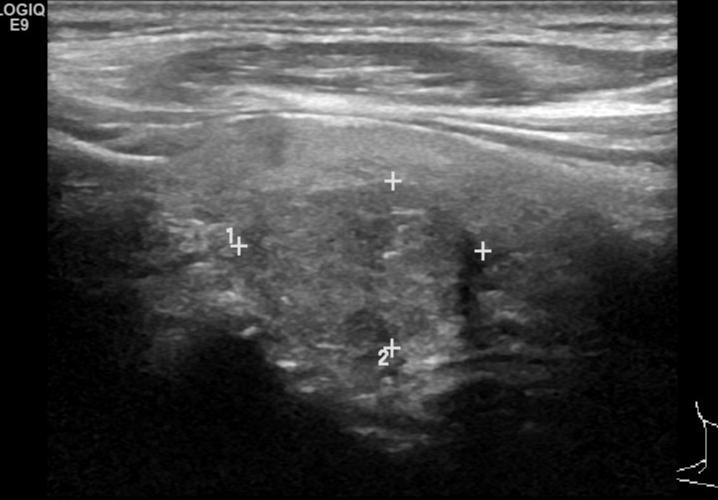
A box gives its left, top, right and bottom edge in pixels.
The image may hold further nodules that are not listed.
B-mode ultrasound of the thyroid.
{"nodules": [{"box": [239, 182, 481, 356]}], "biopsy": "malignant"}